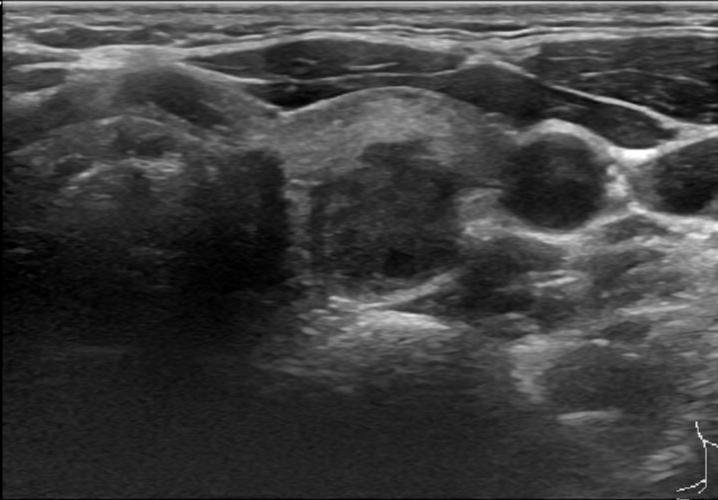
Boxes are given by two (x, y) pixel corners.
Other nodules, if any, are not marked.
Grey-scale thyroid ultrasound image.
The nodule is at (300, 131)-(468, 306). The biopsy-confirmed diagnosis is malignant.